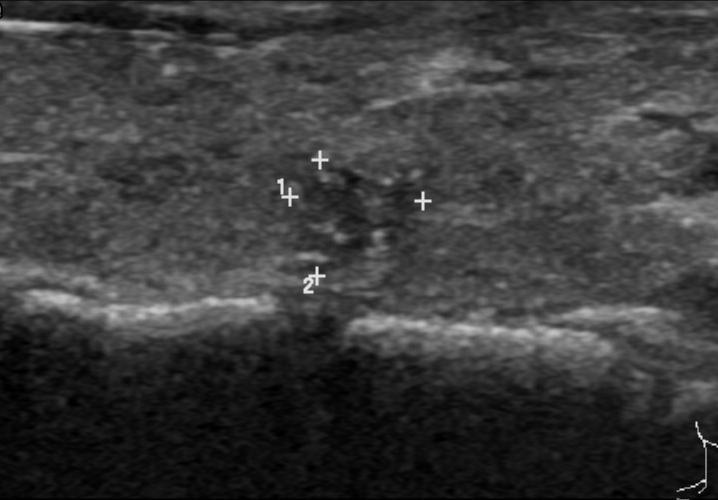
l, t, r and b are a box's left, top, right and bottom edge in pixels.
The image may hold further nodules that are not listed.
Still image from a thyroid ultrasound examination.
Biopsy result: malignant
Nodule: (l=292, t=158, r=425, b=272)